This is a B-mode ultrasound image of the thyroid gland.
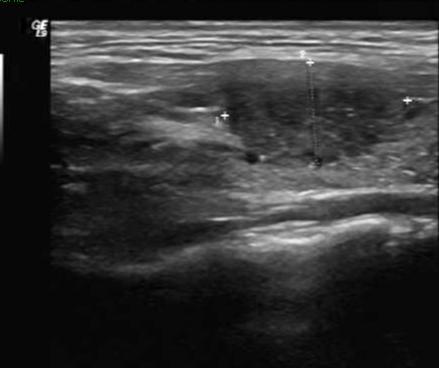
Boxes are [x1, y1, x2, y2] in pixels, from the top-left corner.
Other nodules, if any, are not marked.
Biopsy-proven malignant nodule at [217, 62, 416, 170].